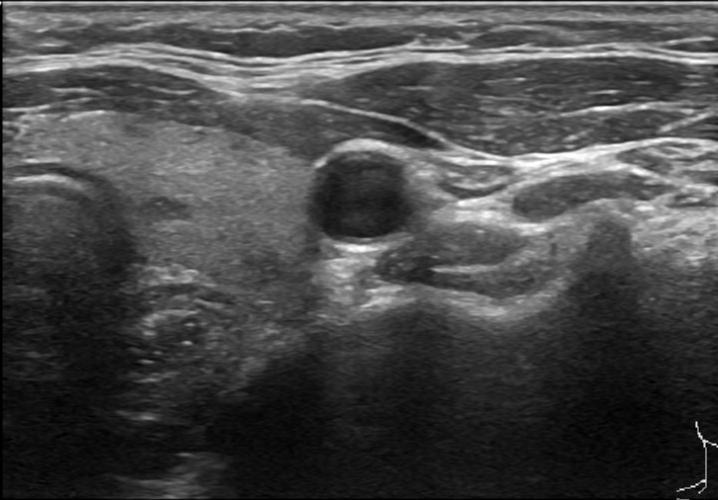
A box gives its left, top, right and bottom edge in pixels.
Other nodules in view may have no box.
Neck ultrasound showing the thyroid, grey scale.
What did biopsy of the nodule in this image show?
Benign.
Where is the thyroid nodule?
The nodule is at [132, 190, 196, 228].